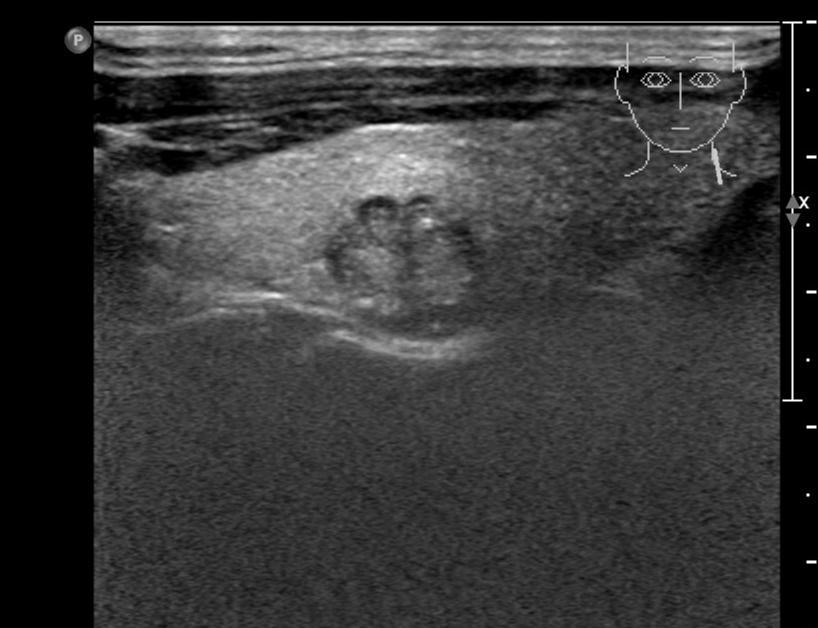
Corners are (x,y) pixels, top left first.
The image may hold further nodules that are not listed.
Still image from a thyroid ultrasound examination.
A nodule lies at (320,181) to (489,323). It was malignant on biopsy.